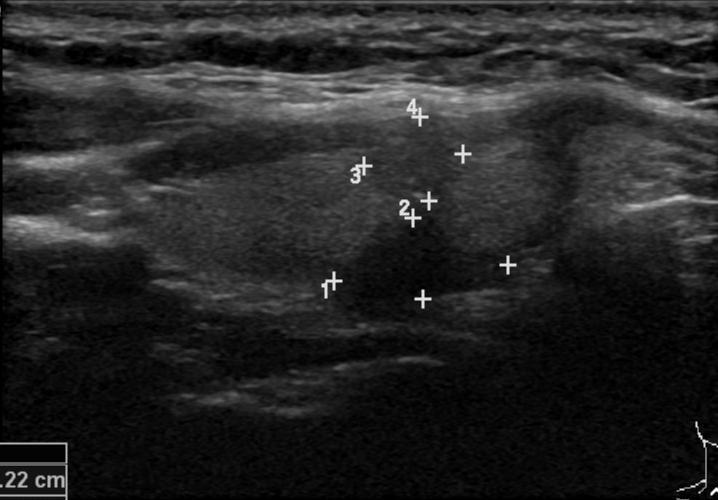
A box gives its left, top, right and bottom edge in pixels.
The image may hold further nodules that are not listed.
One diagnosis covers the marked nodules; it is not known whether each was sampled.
B-mode thyroid ultrasound.
Location 1: [333, 216, 502, 295]
Location 2: [368, 119, 454, 196]
Diagnosis: malignant (for the image as a whole)